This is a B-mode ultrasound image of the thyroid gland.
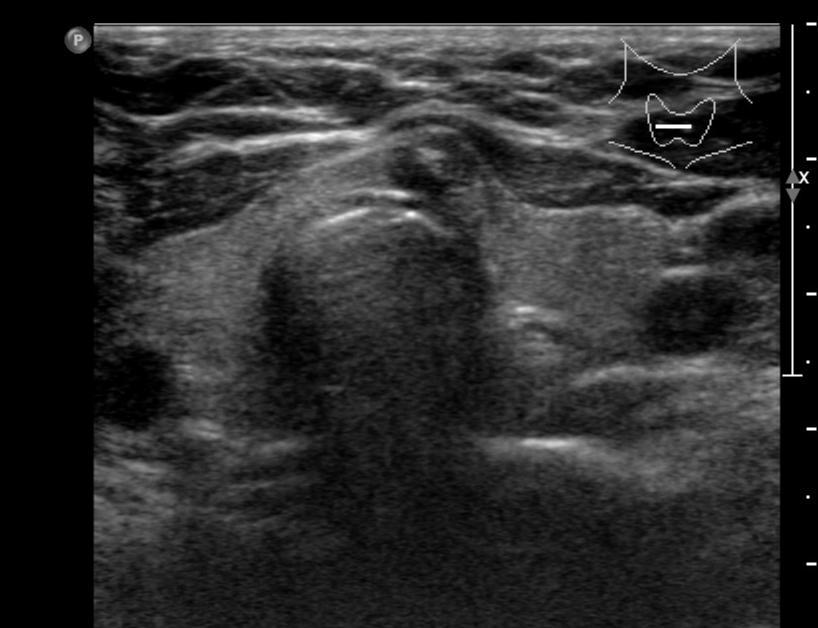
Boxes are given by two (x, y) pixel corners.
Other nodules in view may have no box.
A thyroid nodule occupies (382, 115)-(476, 200). Biopsy showed it to be malignant.